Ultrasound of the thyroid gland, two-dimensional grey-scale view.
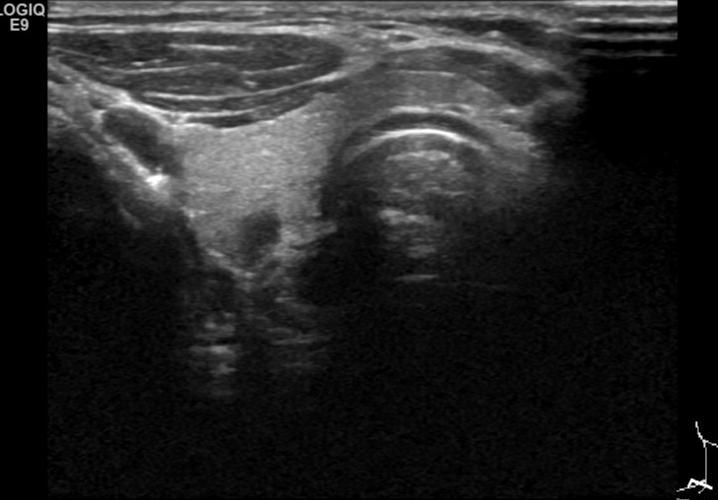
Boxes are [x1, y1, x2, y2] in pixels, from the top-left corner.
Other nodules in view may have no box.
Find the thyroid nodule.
The nodule is at [228, 202, 288, 264].
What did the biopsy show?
Biopsy showed a malignant nodule.